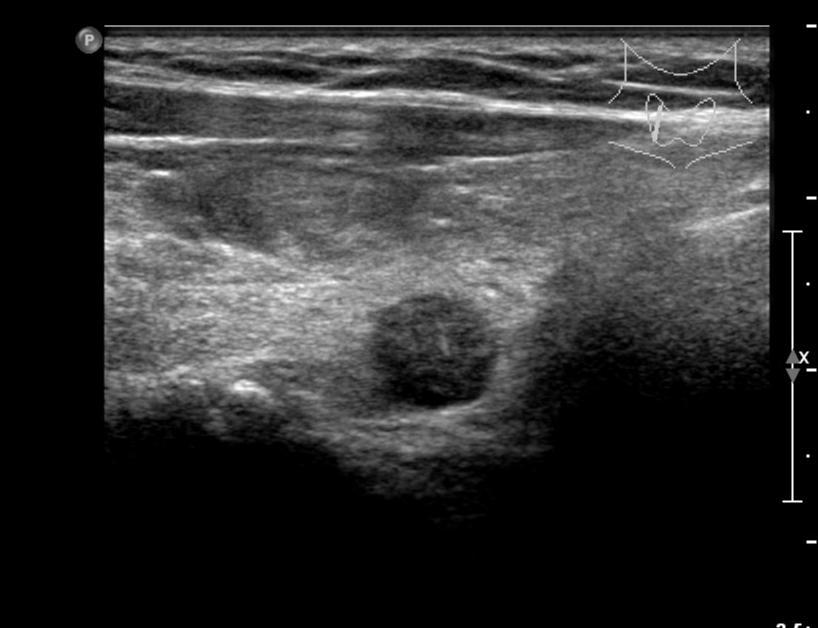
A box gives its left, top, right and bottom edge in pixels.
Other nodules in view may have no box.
Ultrasound of the thyroid gland, two-dimensional grey-scale view.
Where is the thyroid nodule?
The nodule is at [357, 273, 503, 422].
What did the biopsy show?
Malignant.